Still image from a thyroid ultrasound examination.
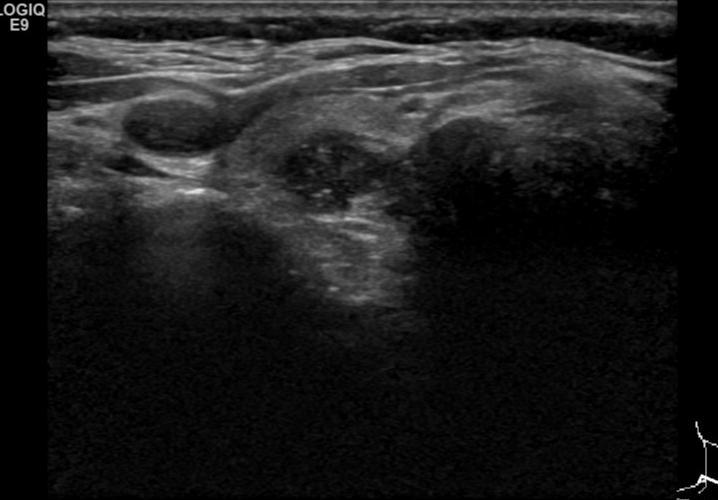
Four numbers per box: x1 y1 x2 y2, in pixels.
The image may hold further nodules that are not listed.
The nodule is at (255 127 398 219). Biopsy confirmed a malignant nodule.